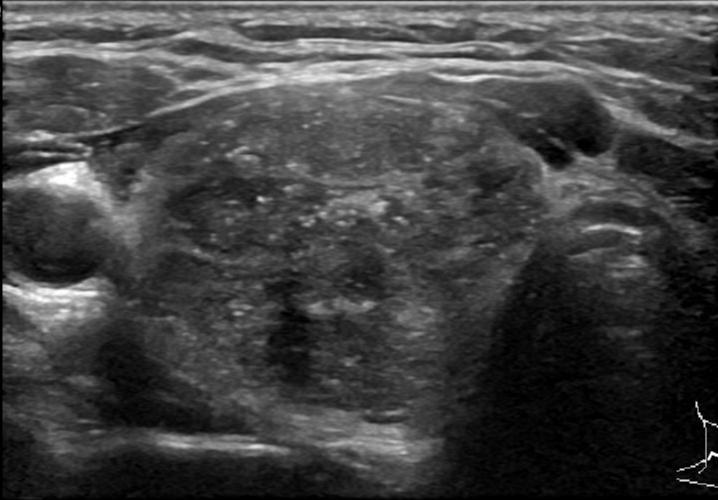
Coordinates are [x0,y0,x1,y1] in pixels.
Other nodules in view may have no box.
Still image from a thyroid ultrasound examination.
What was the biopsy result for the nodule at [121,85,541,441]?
Biopsy showed a malignant nodule.